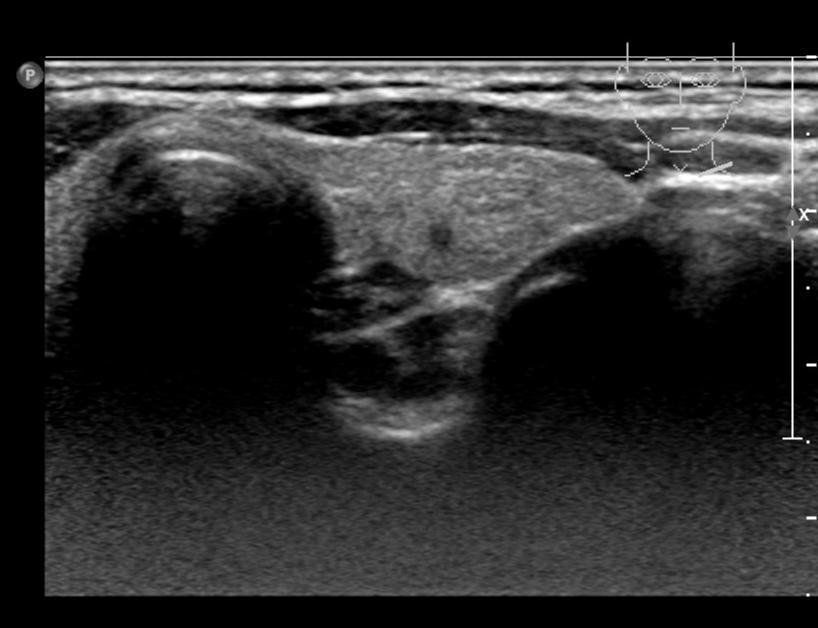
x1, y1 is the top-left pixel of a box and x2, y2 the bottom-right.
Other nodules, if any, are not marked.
Still image from a thyroid ultrasound examination.
A thyroid nodule occupies (x1=419 y1=207 x2=465 y2=265). Malignant on biopsy.